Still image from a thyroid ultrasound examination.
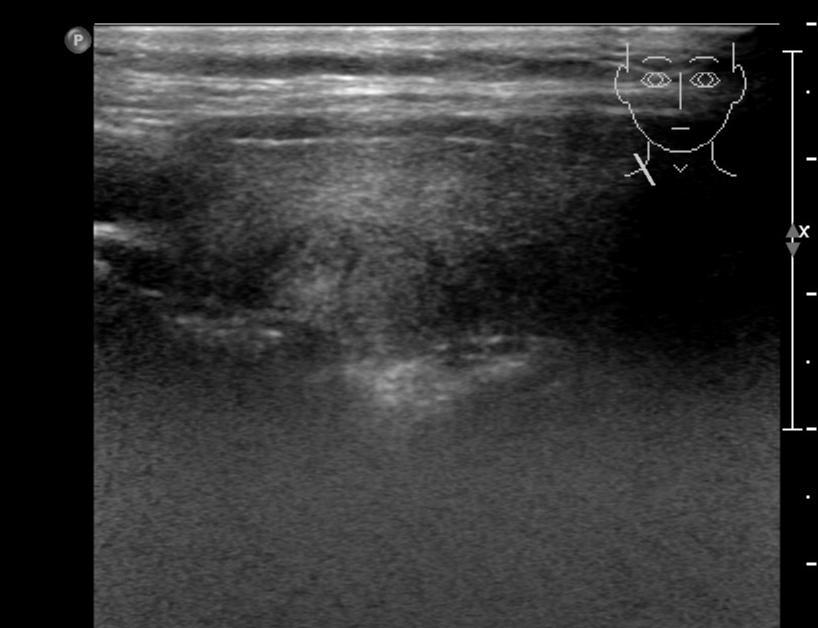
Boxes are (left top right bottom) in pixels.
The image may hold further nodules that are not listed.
Ultrasound: The nodule is at (250 200 445 345).
Biopsy: Benign nodule.